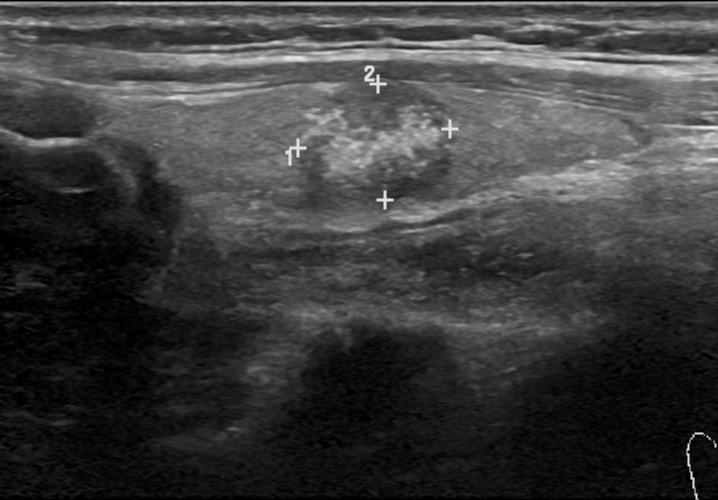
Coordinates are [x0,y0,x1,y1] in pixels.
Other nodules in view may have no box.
Thyroid sonogram, B-mode.
Thyroid nodule at [300,83,452,198]. Its width is about a fifth of the image's. Biopsy showed it to be malignant.